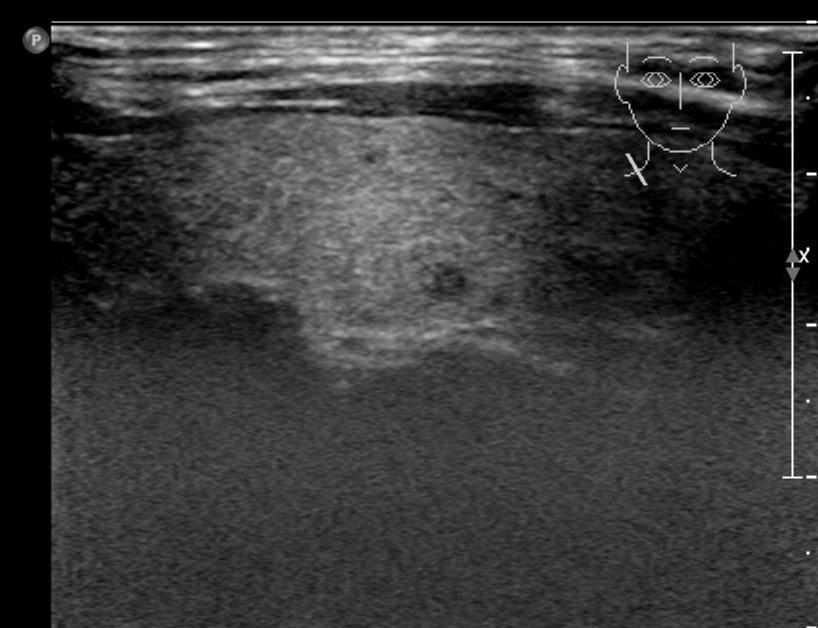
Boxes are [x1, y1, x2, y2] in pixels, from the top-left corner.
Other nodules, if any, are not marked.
B-mode thyroid ultrasound.
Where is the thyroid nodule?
At [414, 252, 472, 305].
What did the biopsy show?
Biopsy showed a benign nodule.